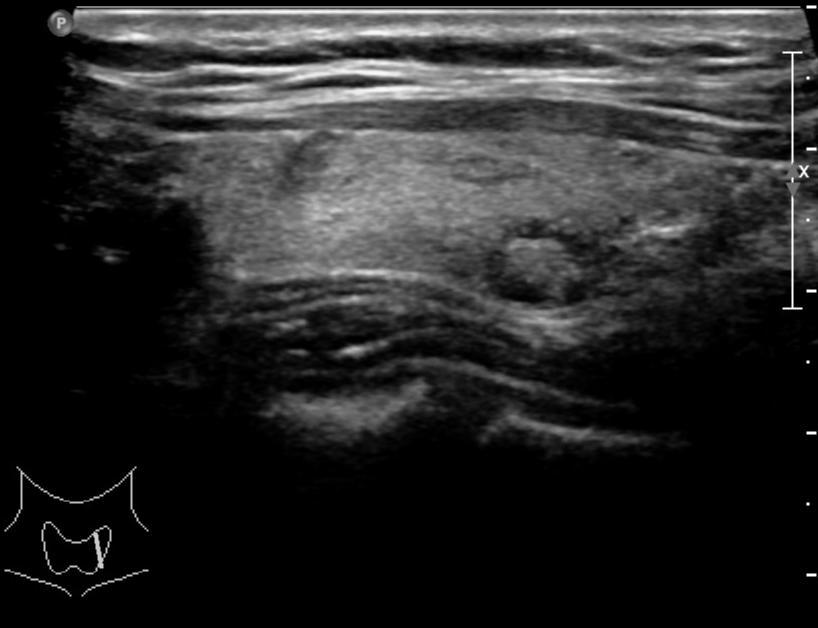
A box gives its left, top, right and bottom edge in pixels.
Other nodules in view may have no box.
Ultrasound of the thyroid gland, two-dimensional grey-scale view.
{"nodules": [{"box": [472, 207, 600, 319]}], "biopsy": "benign"}